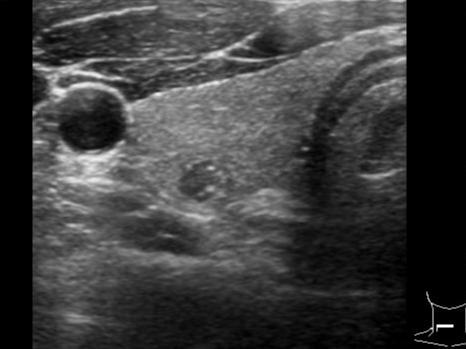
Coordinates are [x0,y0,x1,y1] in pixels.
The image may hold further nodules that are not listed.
B-mode thyroid ultrasound.
Biopsy-proven malignant nodule at [172,149,240,206].